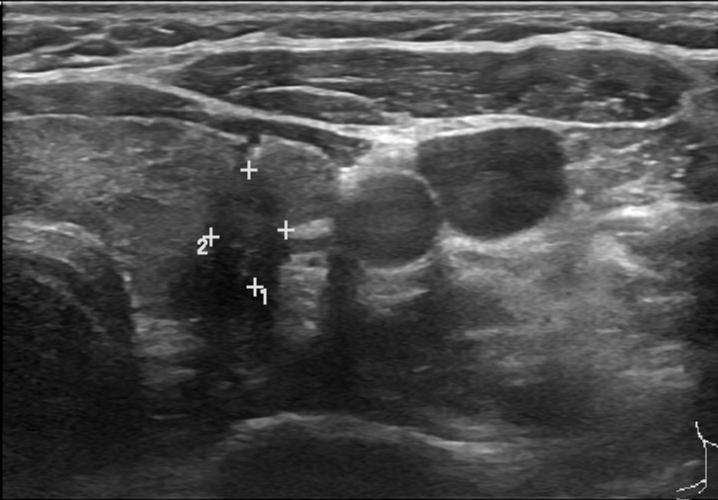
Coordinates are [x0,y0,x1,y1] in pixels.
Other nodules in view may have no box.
B-mode thyroid ultrasound.
Findings: A thyroid nodule occupies [210,164,291,290]. It spans about an eighth of the image width.
Pathology: Malignant nodule.